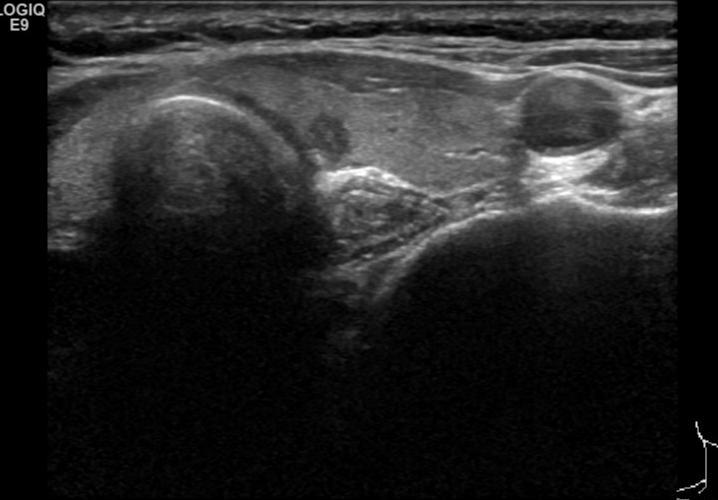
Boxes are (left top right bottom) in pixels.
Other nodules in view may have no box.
Ultrasound of the thyroid gland, two-dimensional grey-scale view.
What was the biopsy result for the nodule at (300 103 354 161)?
Malignant on biopsy.